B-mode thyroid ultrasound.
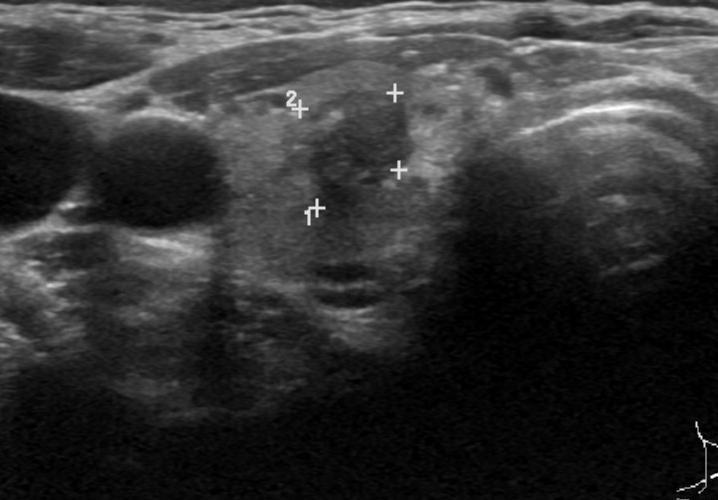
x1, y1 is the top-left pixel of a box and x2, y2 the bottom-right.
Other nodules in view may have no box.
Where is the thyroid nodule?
(x1=308 y1=86 x2=405 y2=202)
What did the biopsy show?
It was malignant on biopsy.